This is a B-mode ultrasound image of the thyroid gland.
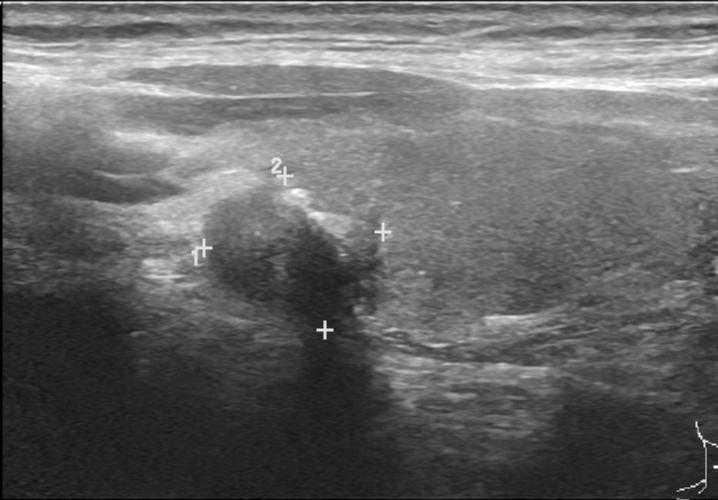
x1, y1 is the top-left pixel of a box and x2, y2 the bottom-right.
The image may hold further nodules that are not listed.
Finding: The nodule is at (x1=208 y1=175 x2=381 y2=324).
Outcome: Malignant.